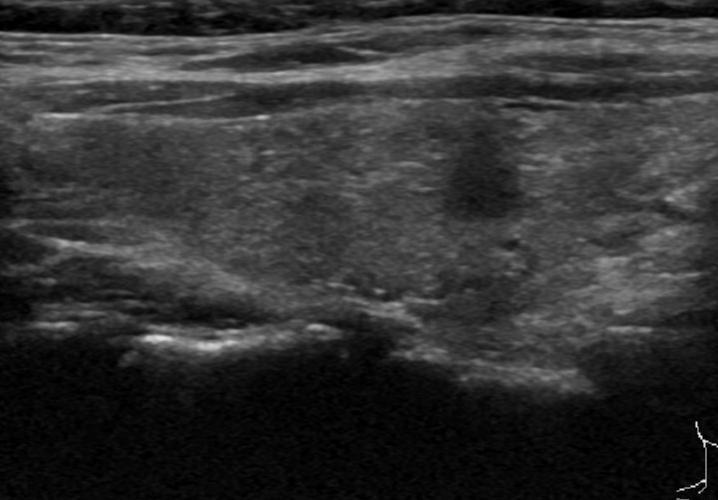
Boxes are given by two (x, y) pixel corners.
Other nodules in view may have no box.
Thyroid sonogram, B-mode.
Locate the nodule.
(438, 93)-(544, 227)
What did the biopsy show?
Biopsy showed a malignant nodule.